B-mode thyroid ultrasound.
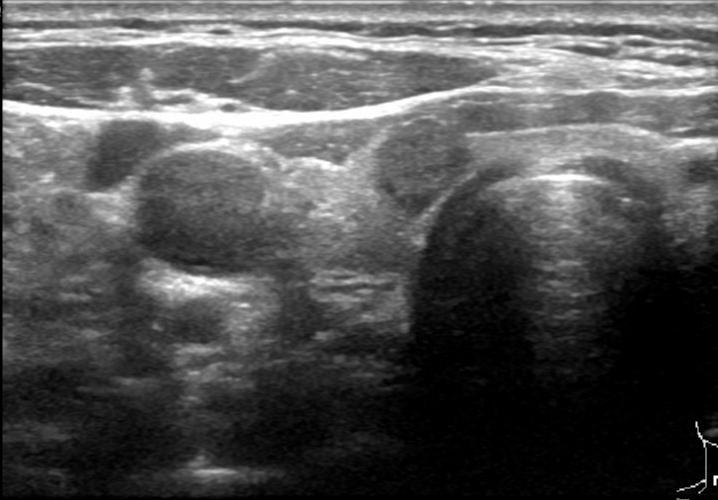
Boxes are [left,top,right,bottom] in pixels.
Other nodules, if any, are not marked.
Nodule: [365,110,472,224]
Biopsy result: malignant